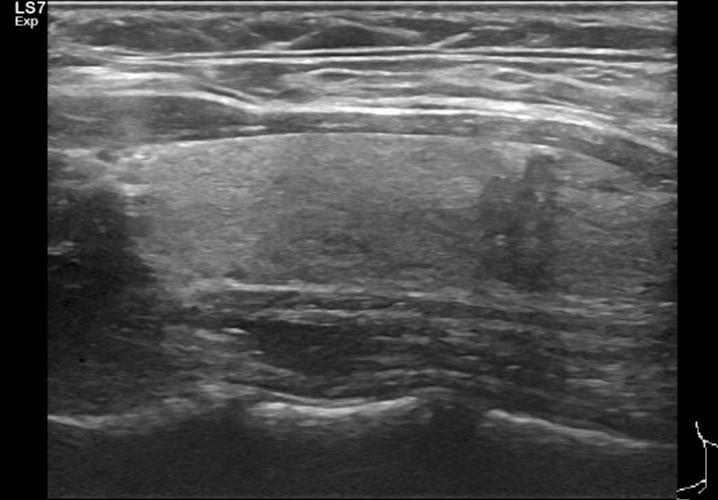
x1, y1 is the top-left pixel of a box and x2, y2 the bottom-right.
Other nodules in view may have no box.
Neck ultrasound showing the thyroid, grey scale.
Biopsy-proven malignant nodule at (x1=470 y1=146 x2=571 y2=268). It spans about an eighth of the image width.